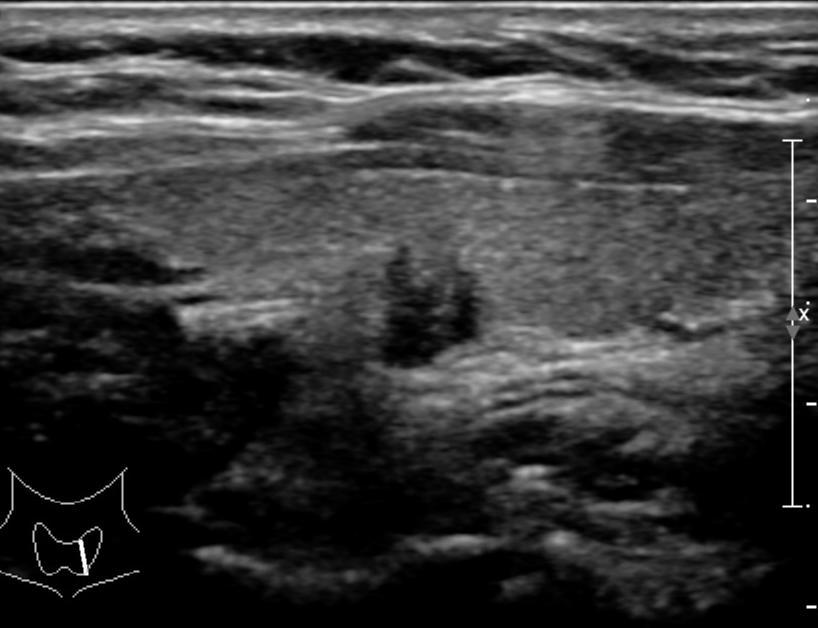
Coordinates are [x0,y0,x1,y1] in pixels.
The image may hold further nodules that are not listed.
Thyroid sonogram, B-mode.
{"nodules": [{"box": [375,244,492,380]}], "biopsy": "malignant"}